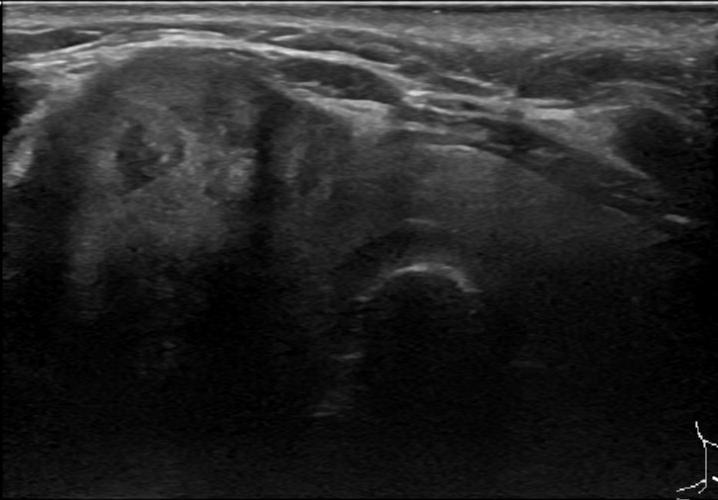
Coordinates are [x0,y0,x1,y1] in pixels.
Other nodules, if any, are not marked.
B-mode thyroid ultrasound.
Pathology: malignant
Location: [14,50,356,408]